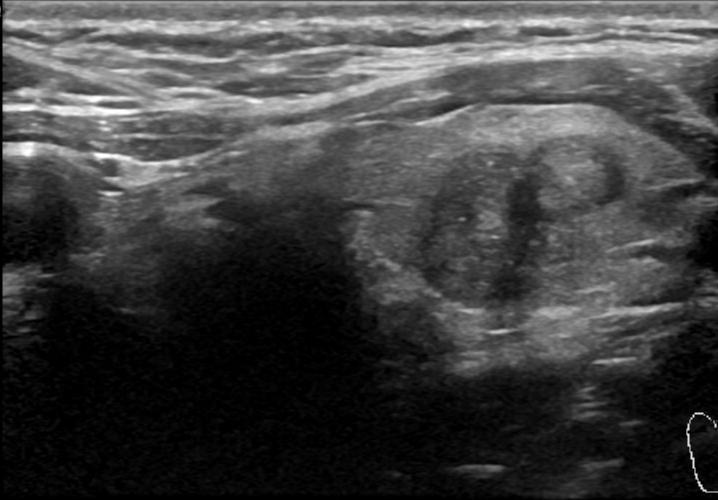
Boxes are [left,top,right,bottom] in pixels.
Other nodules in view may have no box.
Neck ultrasound showing the thyroid, grey scale.
nodule box: [410,133,635,325]
biopsy: benign